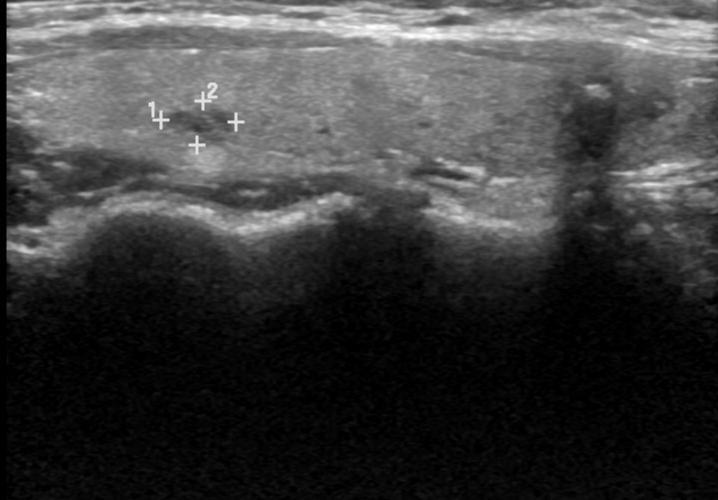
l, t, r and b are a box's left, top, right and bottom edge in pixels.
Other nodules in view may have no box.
Still image from a thyroid ultrasound examination.
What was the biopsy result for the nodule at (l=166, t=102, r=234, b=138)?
Biopsy showed a benign nodule.